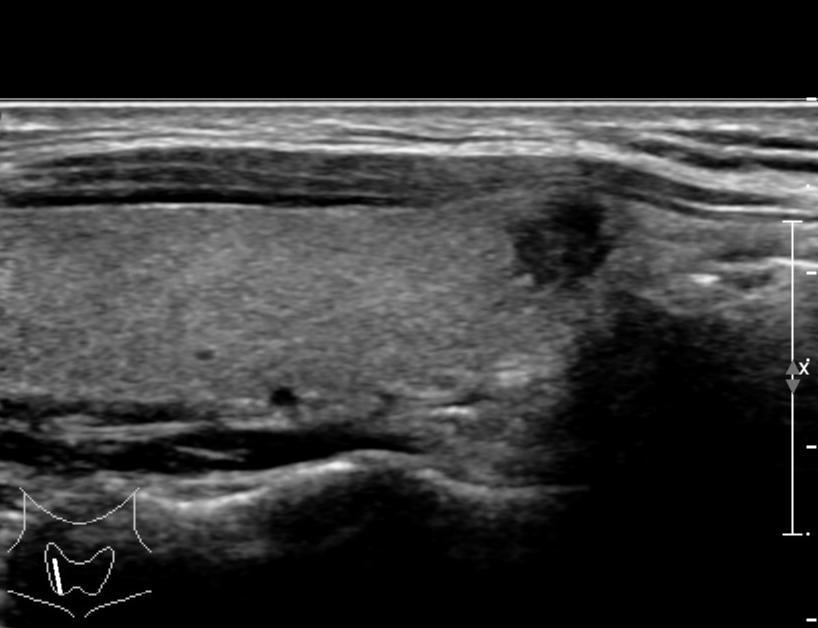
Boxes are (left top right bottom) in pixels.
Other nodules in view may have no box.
Neck ultrasound showing the thyroid, grey scale.
At (506 177 614 294) there is a thyroid nodule that proved malignant on biopsy.